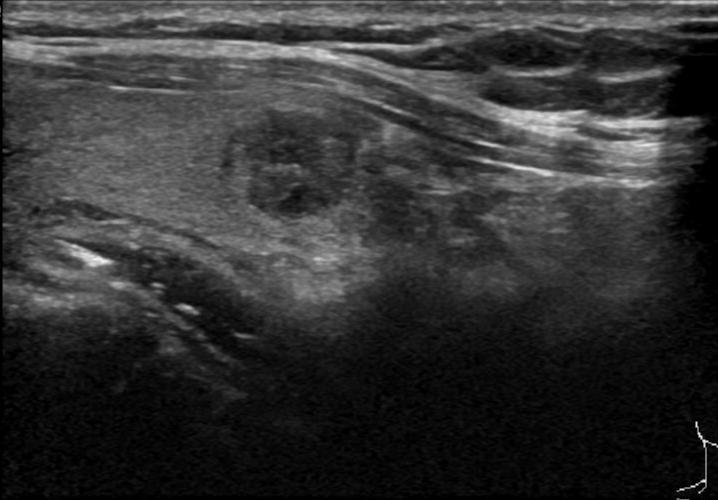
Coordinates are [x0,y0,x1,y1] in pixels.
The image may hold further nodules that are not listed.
Neck ultrasound showing the thyroid, grey scale.
A nodule lies at [209,101,373,234]. It spans about a quarter of the image width. Malignant on biopsy.